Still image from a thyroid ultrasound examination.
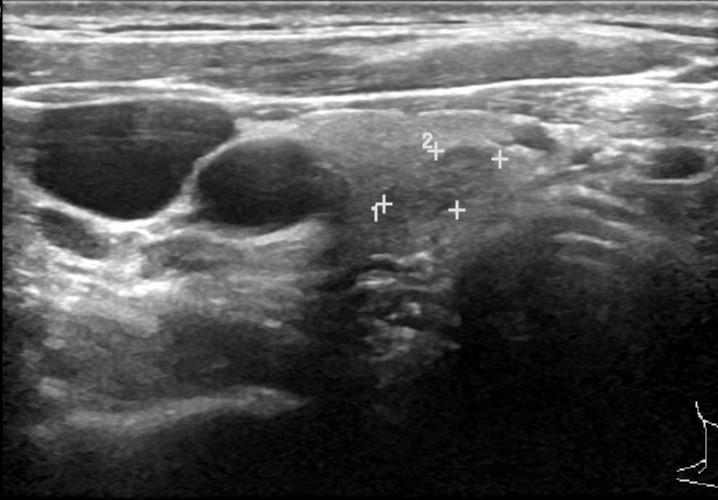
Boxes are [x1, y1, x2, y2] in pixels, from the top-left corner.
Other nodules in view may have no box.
{"nodules": [{"box": [386, 148, 493, 210]}], "biopsy": "benign"}